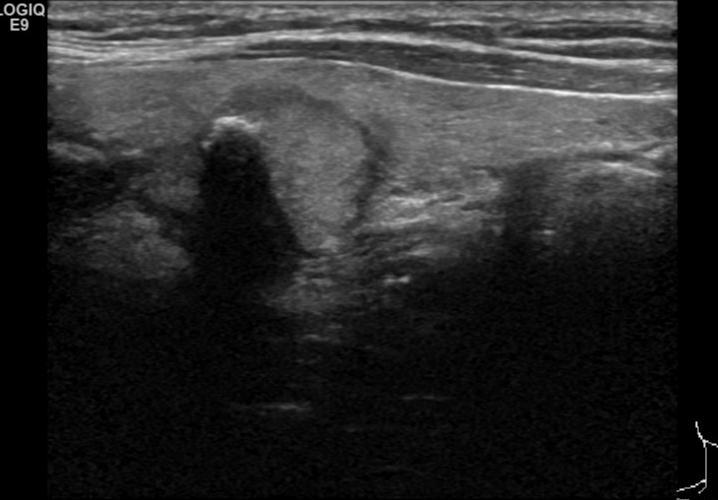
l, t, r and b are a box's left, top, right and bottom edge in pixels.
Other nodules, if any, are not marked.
B-mode thyroid ultrasound.
A malignant thyroid nodule, confirmed by biopsy, at (l=131, t=69, r=388, b=314). It spans about a third of the image width.